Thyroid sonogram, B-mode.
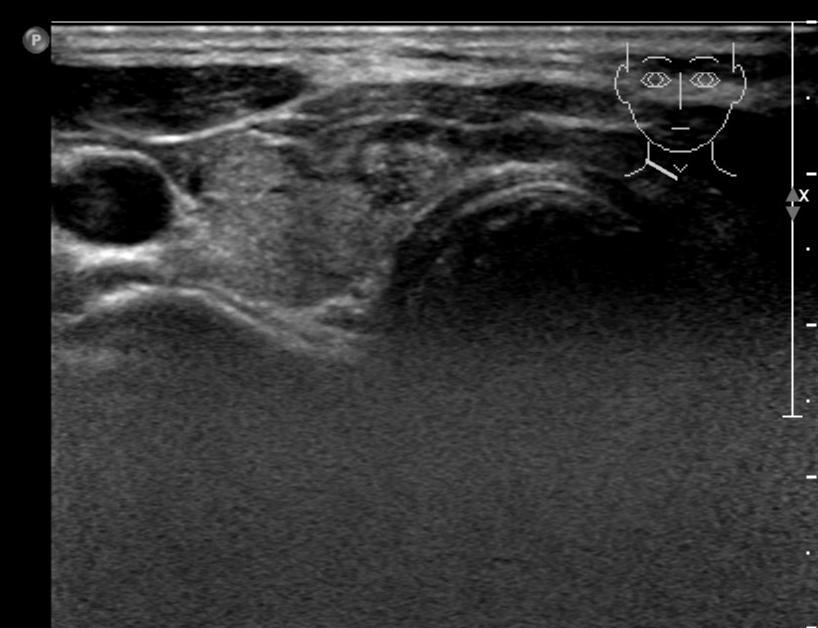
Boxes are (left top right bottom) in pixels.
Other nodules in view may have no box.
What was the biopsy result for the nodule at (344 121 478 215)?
Malignant on biopsy.